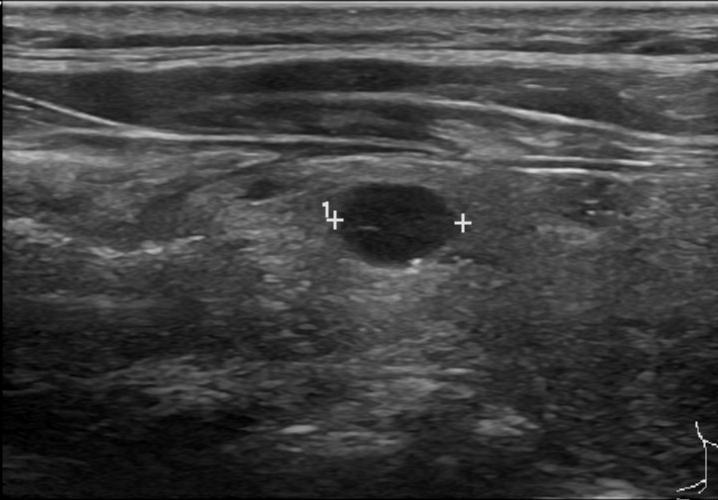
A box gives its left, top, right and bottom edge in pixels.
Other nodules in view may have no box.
Grey-scale thyroid ultrasound image.
{"nodules": [{"box": [337, 174, 460, 274]}], "biopsy": "benign"}